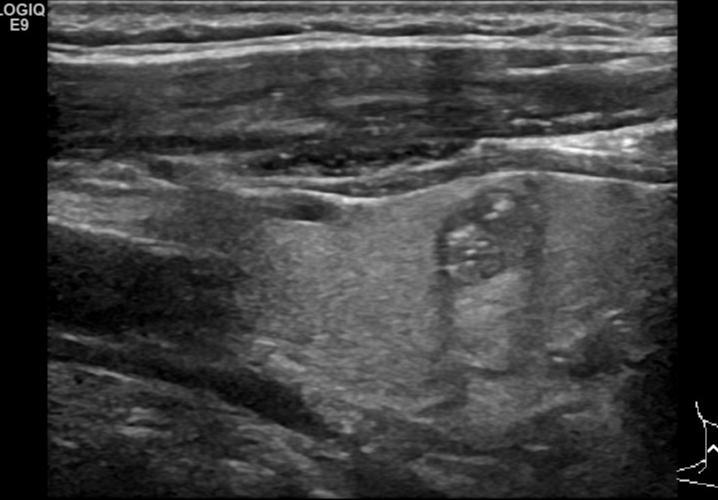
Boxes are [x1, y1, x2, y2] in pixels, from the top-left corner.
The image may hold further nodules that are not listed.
Ultrasound of the thyroid gland, two-dimensional grey-scale view.
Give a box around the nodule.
At [431, 172, 561, 288].
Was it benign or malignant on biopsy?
Malignant on biopsy.